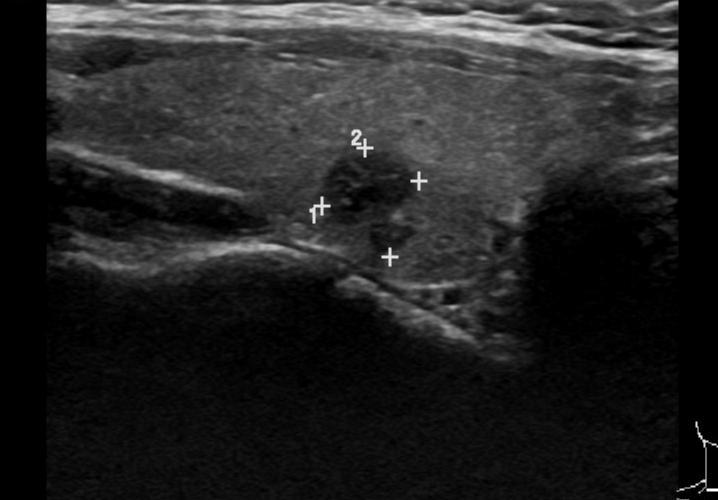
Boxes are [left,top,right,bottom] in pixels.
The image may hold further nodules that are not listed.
This is a B-mode ultrasound image of the thyroid gland.
A nodule lies at [318,140,421,257]. It spans about an eighth of the image width. Biopsy confirmed a malignant nodule.